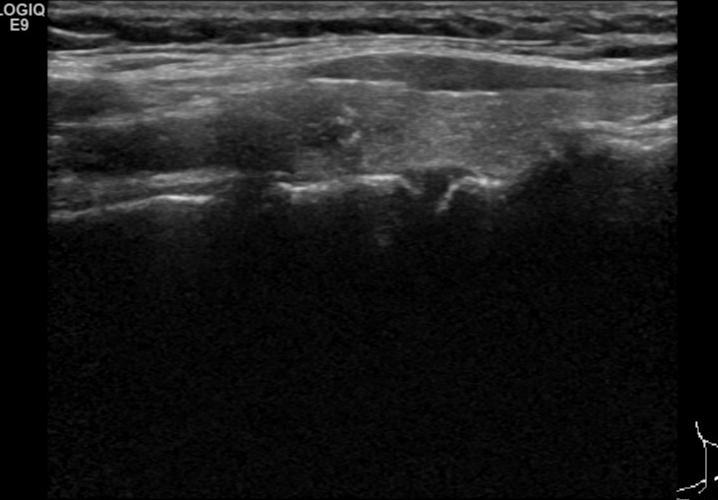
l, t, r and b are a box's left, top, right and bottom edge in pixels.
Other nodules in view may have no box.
Neck ultrasound showing the thyroid, grey scale.
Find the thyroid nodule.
The nodule is at (l=293, t=92, r=379, b=166).
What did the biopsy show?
Malignant on biopsy.